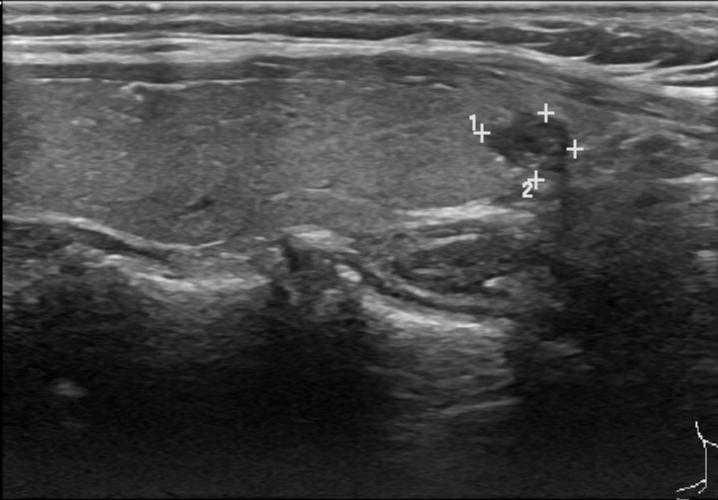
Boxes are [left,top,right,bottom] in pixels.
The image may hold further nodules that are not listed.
Thyroid sonogram, B-mode.
{"nodules": [{"box": [482,113,570,175]}], "biopsy": "malignant"}